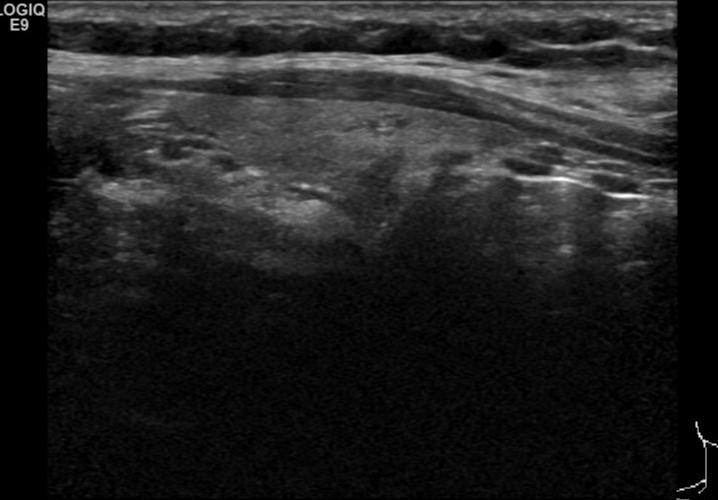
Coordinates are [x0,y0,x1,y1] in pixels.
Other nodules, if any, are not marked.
B-mode thyroid ultrasound.
At [355,106,421,140] there is a thyroid nodule that proved benign on biopsy. It spans about a tenth of the image width.